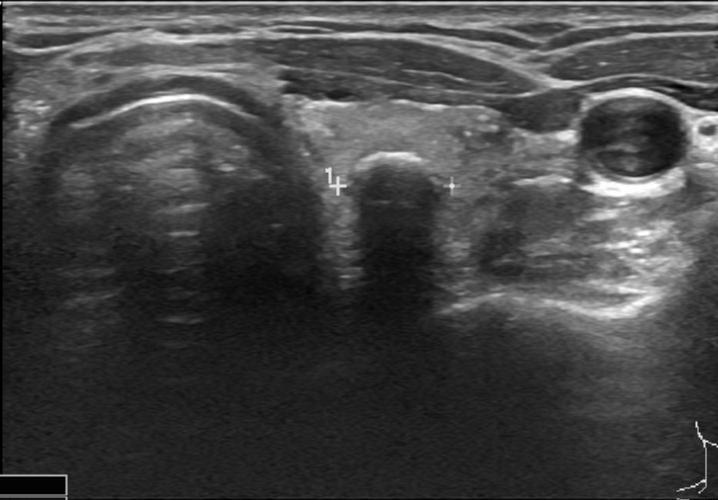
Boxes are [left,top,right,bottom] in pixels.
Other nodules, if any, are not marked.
Grey-scale thyroid ultrasound image.
{"nodules": [{"box": [344,143,444,223]}], "biopsy": "malignant"}